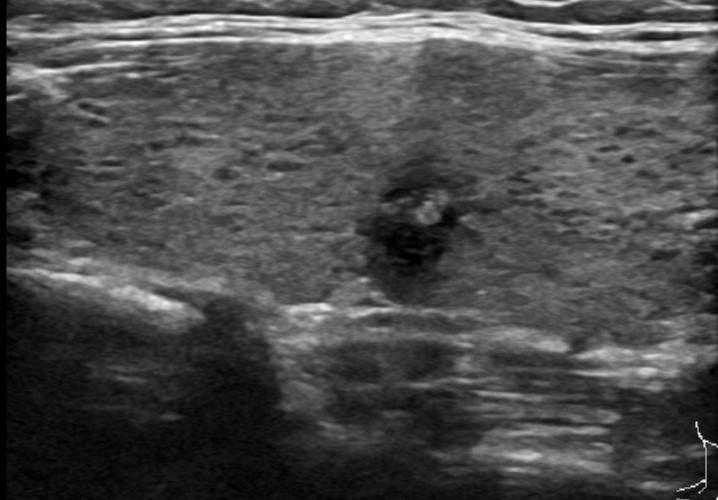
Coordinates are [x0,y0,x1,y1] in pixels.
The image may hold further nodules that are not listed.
Grey-scale thyroid ultrasound image.
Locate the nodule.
At [354,151,478,295].
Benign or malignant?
Biopsy showed a malignant nodule.